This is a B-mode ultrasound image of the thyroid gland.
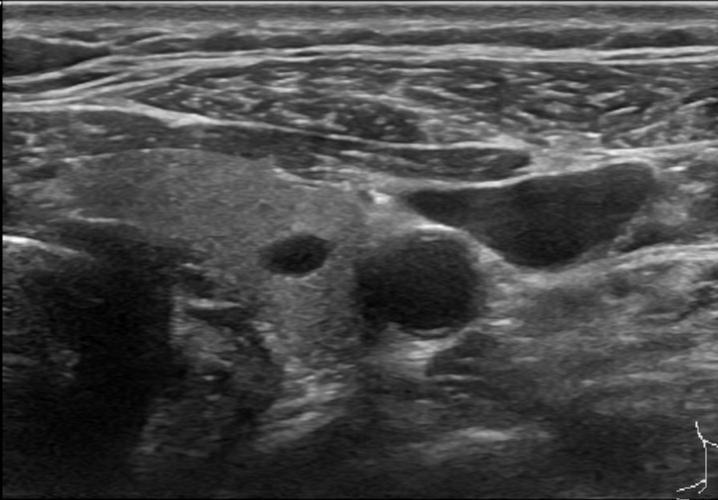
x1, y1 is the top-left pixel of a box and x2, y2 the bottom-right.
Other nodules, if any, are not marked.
Findings: A thyroid nodule occupies (x1=251 y1=222 x2=336 y2=290).
Pathology: Benign nodule.